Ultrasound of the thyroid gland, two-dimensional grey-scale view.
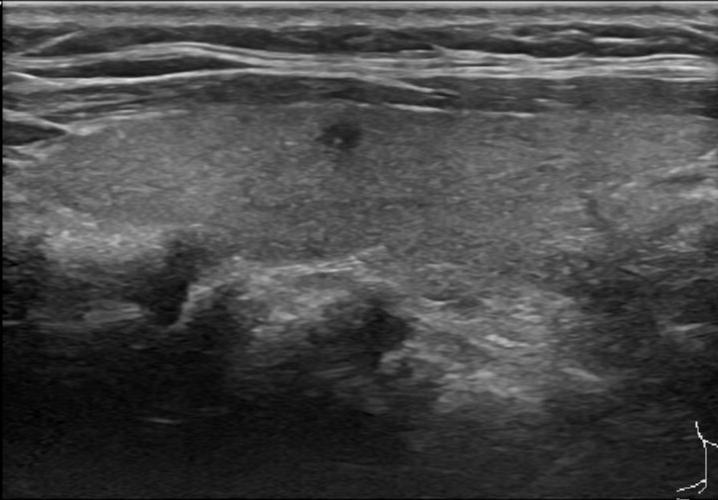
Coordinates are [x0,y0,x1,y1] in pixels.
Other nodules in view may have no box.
Ultrasound: Thyroid nodule at [319,115,366,153].
Biopsy: Malignant.